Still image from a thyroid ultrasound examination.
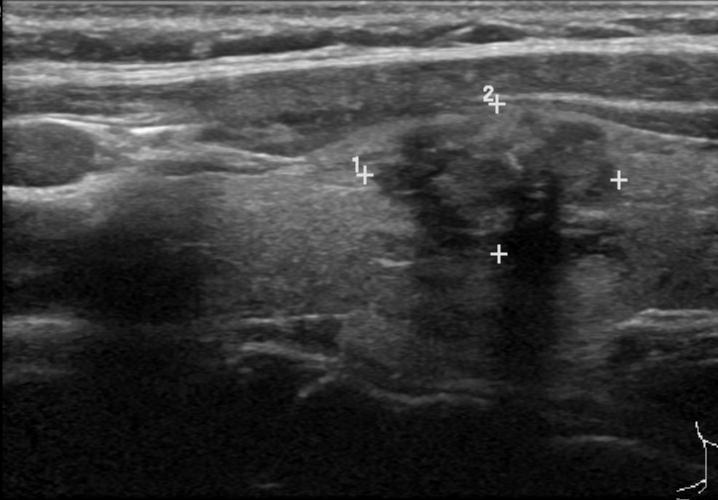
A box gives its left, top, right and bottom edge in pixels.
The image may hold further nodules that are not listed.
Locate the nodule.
At [362, 103, 625, 251].
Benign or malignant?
Biopsy showed a malignant nodule.